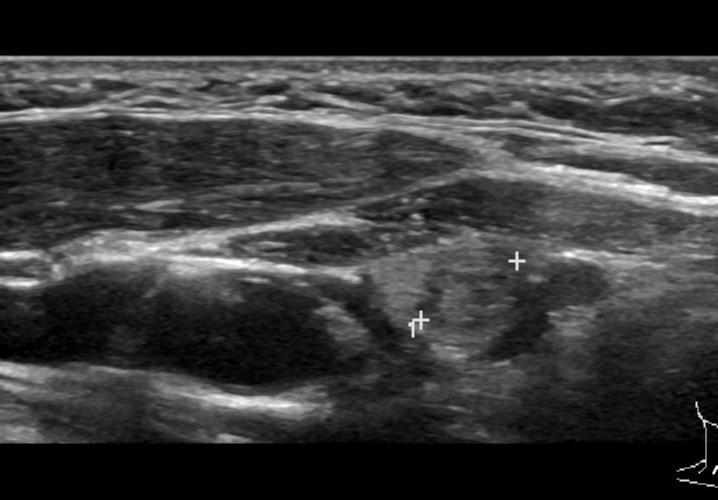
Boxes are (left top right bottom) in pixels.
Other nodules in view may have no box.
B-mode ultrasound of the thyroid.
FINDINGS
The nodule is at (418 244 521 340). It spans about an eighth of the image width.
BIOPSY
Malignant.